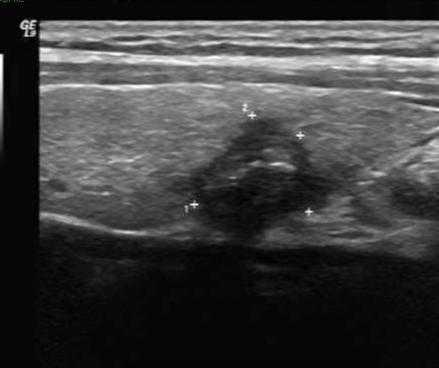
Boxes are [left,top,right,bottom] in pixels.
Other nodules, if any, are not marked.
Thyroid sonogram, B-mode.
Nodule: [189,117,313,240]
Biopsy result: malignant